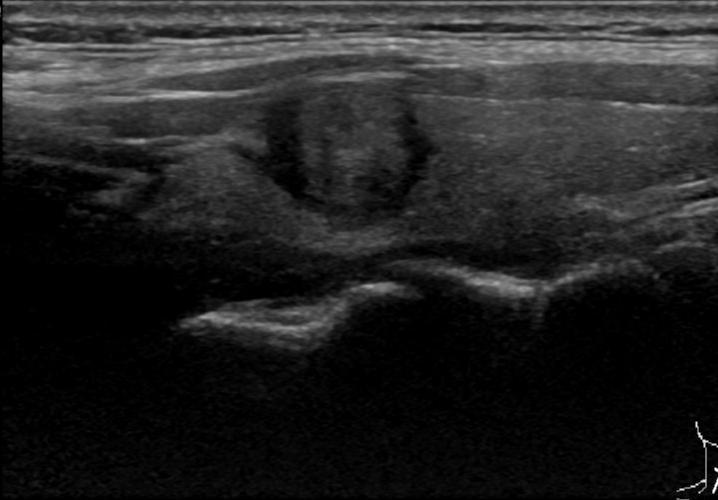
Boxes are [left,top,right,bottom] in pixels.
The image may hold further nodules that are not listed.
Neck ultrasound showing the thyroid, grey scale.
{"nodules": [{"box": [245,74,442,228]}], "biopsy": "malignant"}